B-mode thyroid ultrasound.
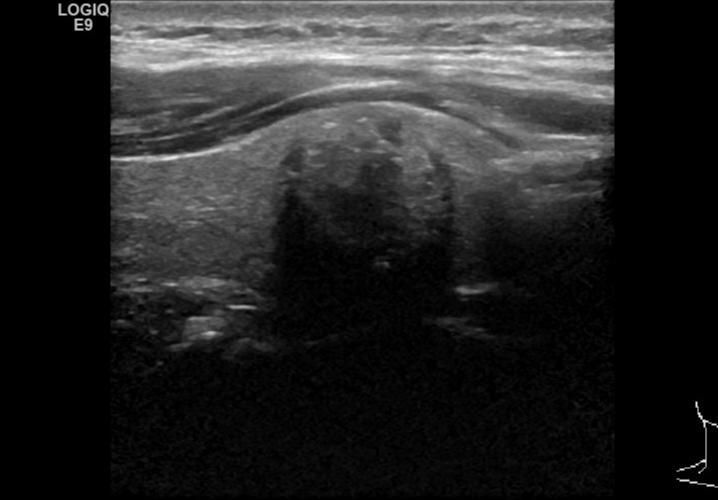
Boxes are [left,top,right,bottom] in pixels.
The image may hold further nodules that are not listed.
A thyroid nodule occupies [272,109,468,264]. It spans about a quarter of the image width. Biopsy showed it to be malignant.